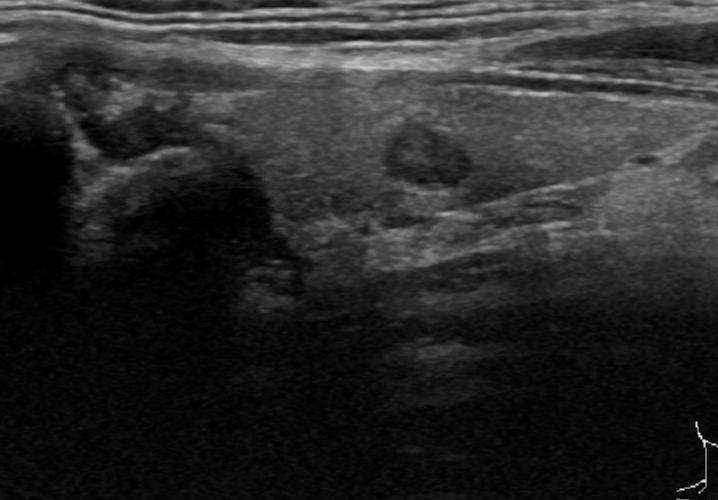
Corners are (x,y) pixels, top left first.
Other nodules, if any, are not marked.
Still image from a thyroid ultrasound examination.
At (374,107) to (480,196) there is a thyroid nodule that proved malignant on biopsy.